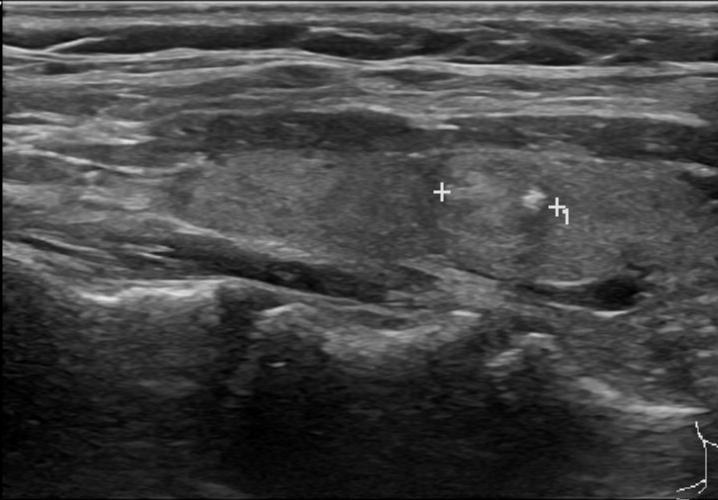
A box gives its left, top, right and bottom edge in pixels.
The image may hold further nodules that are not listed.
B-mode ultrasound of the thyroid.
Ultrasound: The nodule is at [441, 156, 553, 247].
Biopsy: Benign nodule.